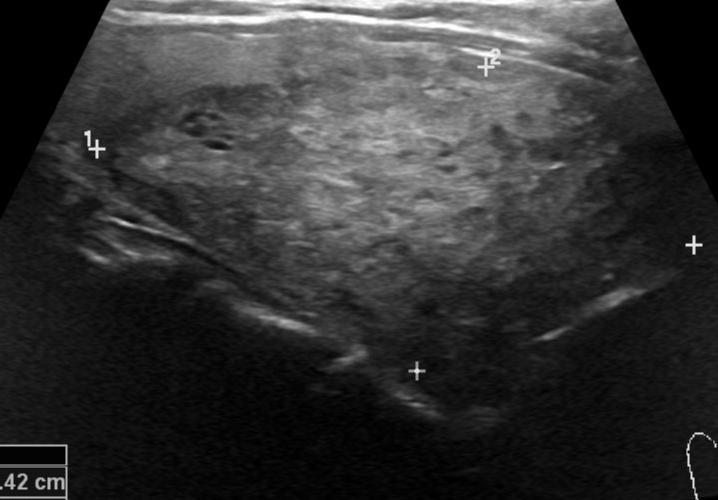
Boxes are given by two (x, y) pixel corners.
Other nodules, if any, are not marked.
B-mode thyroid ultrasound.
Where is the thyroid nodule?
The nodule is at (106, 73)-(679, 357).
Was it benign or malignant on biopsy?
Malignant.